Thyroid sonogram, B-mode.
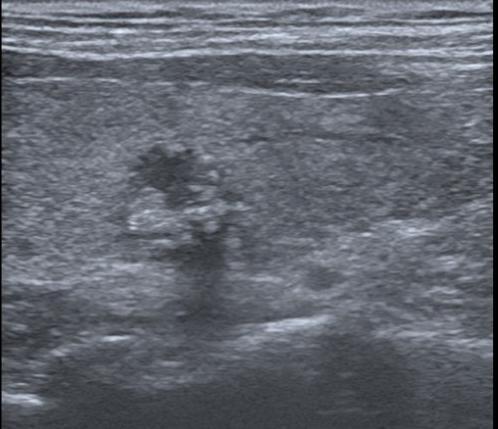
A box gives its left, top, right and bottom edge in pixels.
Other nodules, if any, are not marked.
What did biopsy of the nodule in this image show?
Malignant on biopsy.
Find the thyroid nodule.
At [104, 130, 230, 255].